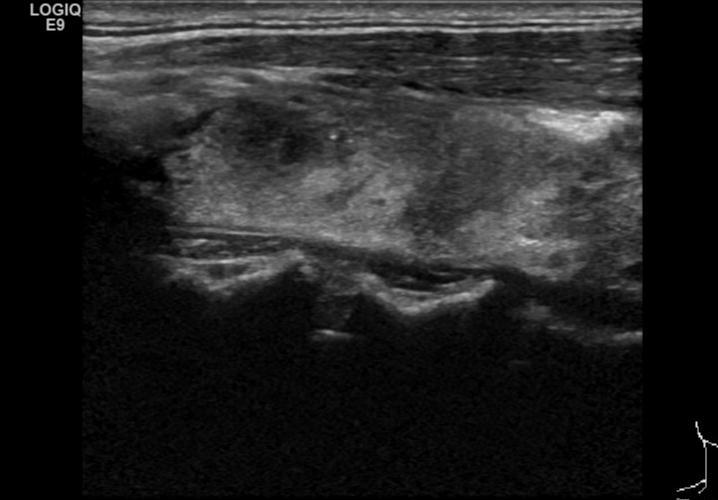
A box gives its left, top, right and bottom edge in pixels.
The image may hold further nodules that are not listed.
Still image from a thyroid ultrasound examination.
At [197, 82, 364, 185] there is a thyroid nodule that proved benign on biopsy.